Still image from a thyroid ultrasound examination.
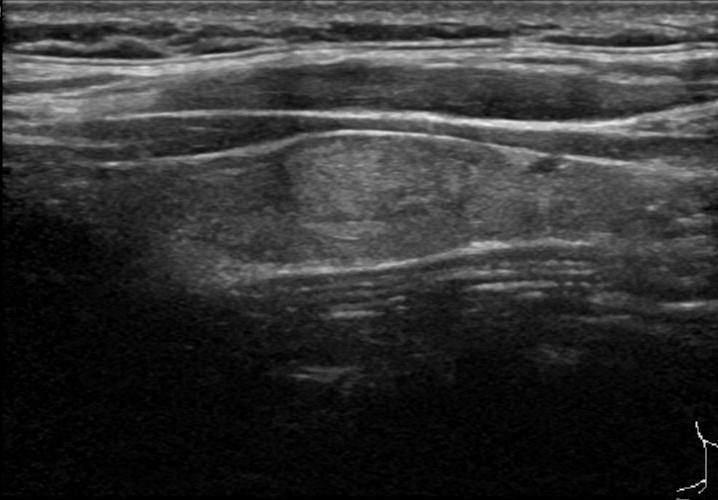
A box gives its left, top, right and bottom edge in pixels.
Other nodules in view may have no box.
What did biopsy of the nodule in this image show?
Biopsy showed a benign nodule.
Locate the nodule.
[261, 131, 497, 234]